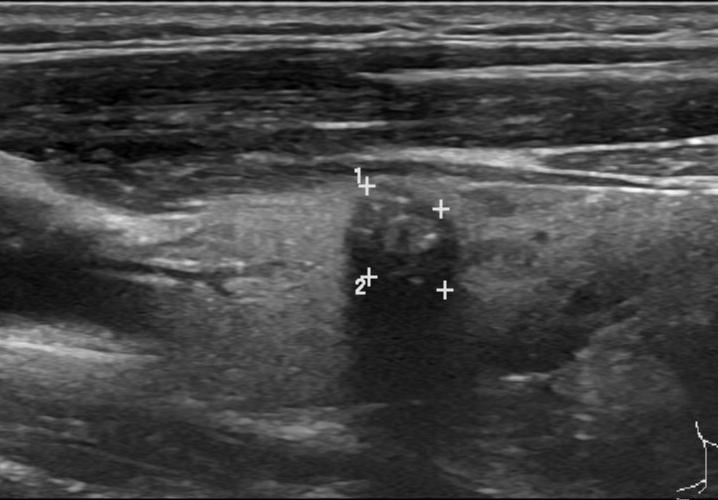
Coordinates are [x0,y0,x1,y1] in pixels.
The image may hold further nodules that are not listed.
B-mode ultrasound of the thyroid.
FINDINGS
A nodule lies at [342,189,450,276].
BIOPSY
Malignant nodule.